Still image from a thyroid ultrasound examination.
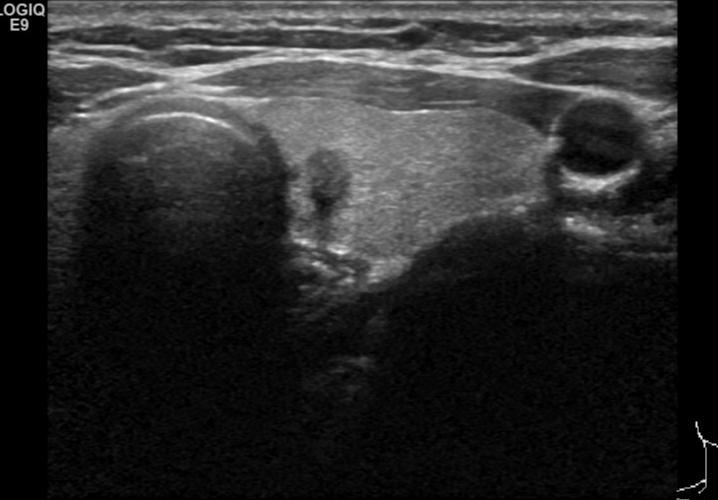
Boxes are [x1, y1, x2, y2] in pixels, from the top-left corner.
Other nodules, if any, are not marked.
A thyroid nodule is seen at [296, 135, 362, 215]. Its width is about a tenth of the image's. The biopsy-confirmed diagnosis is malignant.